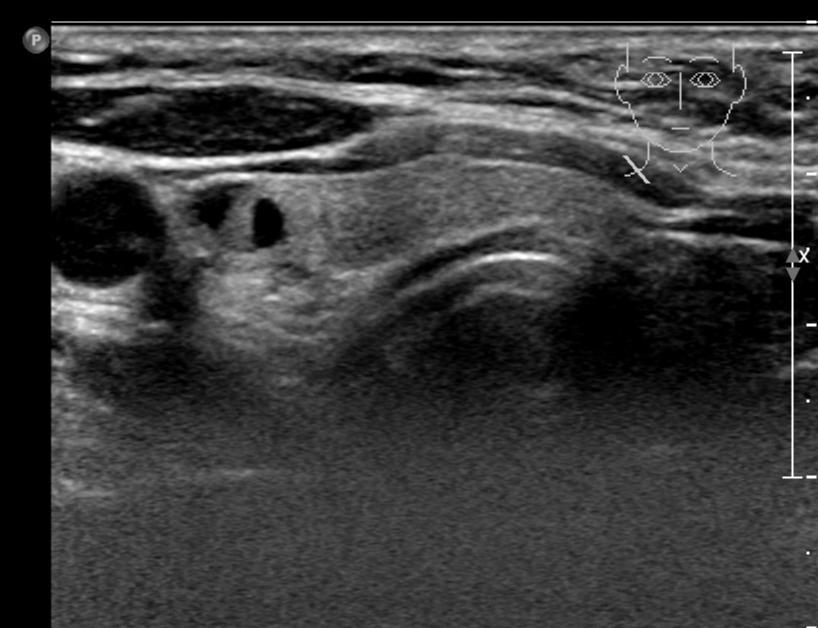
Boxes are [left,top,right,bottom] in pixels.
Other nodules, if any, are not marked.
B-mode ultrasound of the thyroid.
A thyroid nodule occupies [179,169,297,259]. Benign on biopsy.